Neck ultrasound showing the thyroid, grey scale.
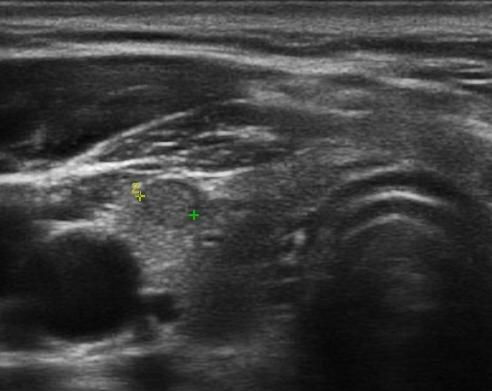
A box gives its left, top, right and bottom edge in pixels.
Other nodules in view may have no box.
{"nodules": [{"box": [131, 178, 203, 231]}], "biopsy": "benign"}